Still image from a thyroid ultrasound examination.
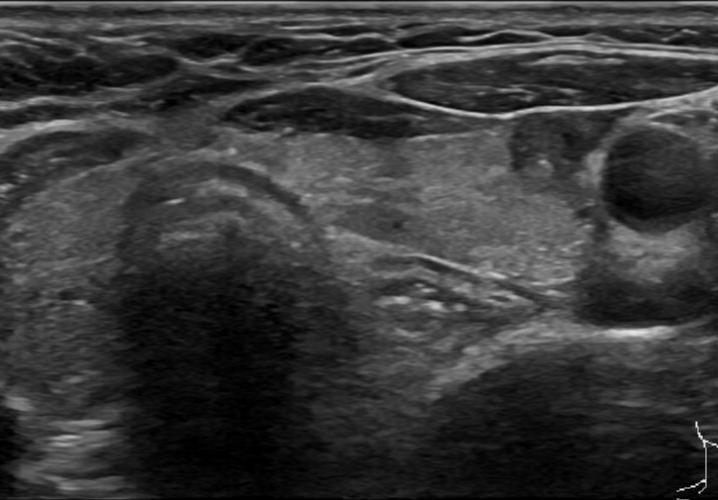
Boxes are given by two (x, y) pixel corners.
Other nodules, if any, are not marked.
A thyroid nodule is seen at (507, 110)-(591, 196). Malignant on biopsy.